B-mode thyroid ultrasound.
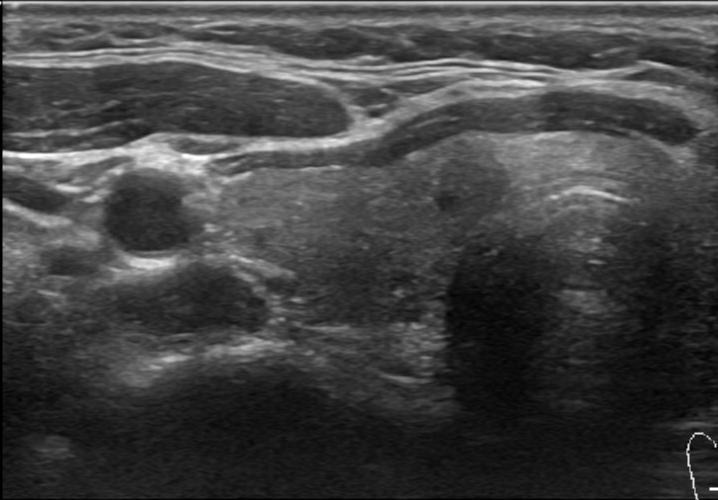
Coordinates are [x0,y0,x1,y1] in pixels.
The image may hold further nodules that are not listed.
The nodule is at [420,126,521,228]. It spans about an eighth of the image width. Biopsy showed it to be malignant.